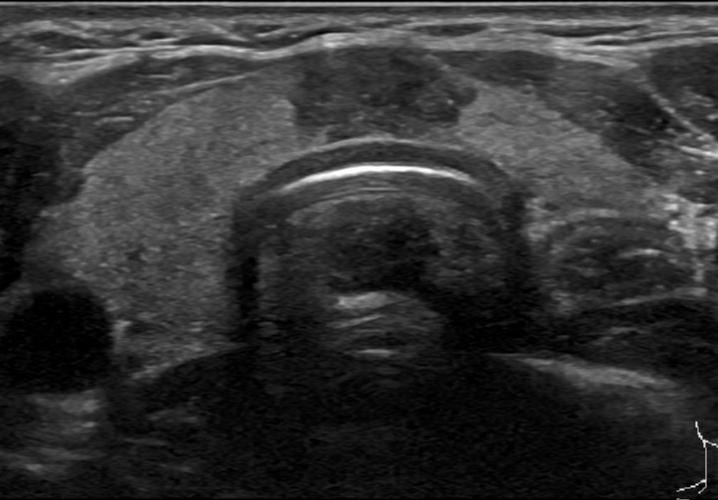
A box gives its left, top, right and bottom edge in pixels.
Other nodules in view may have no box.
B-mode ultrasound of the thyroid.
A nodule lies at [267, 47, 488, 155]. The biopsy-confirmed diagnosis is malignant.